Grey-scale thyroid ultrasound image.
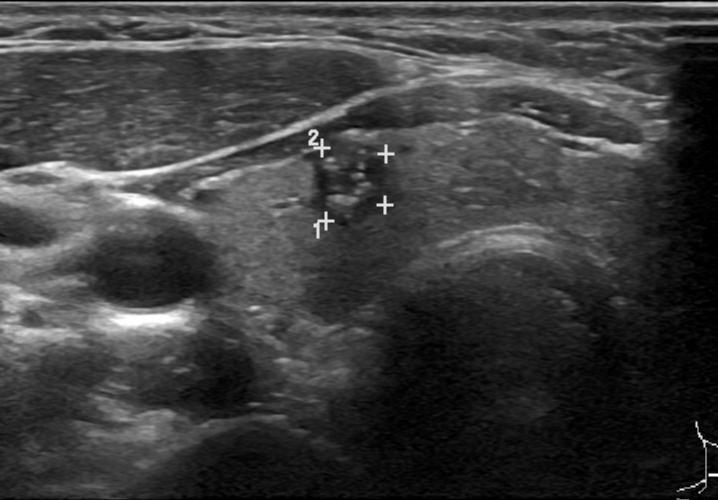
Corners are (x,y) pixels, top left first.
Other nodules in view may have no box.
A thyroid nodule is seen at (301,143) to (384,220). Biopsy confirmed a malignant nodule.